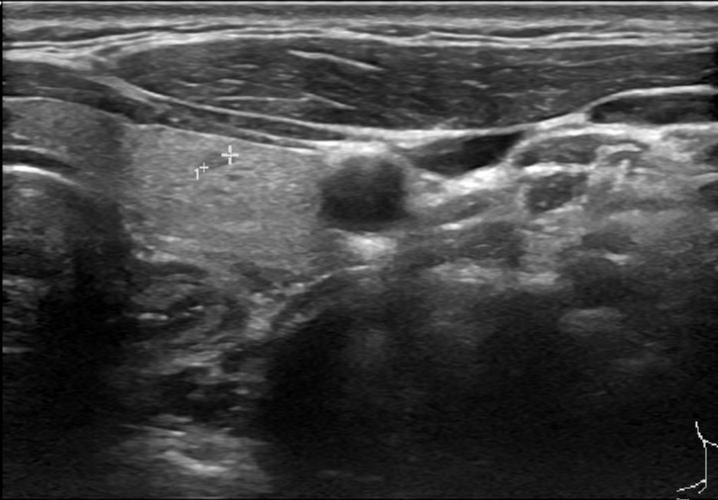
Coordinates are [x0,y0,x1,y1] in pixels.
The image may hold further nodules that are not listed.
Thyroid sonogram, B-mode.
There is a thyroid nodule at [199,147,227,172]. It spans less than a tenth of the image width. Biopsy confirmed a benign nodule.